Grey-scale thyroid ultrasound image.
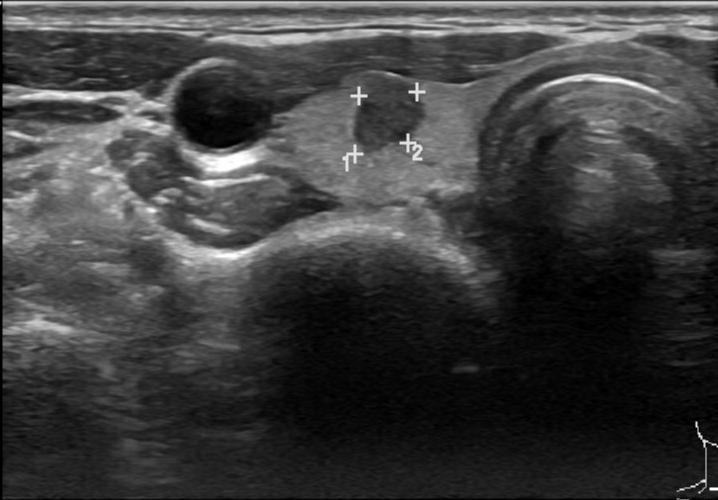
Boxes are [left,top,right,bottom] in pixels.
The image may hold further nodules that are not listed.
A thyroid nodule occupies [348,74,426,154]. Malignant on biopsy.